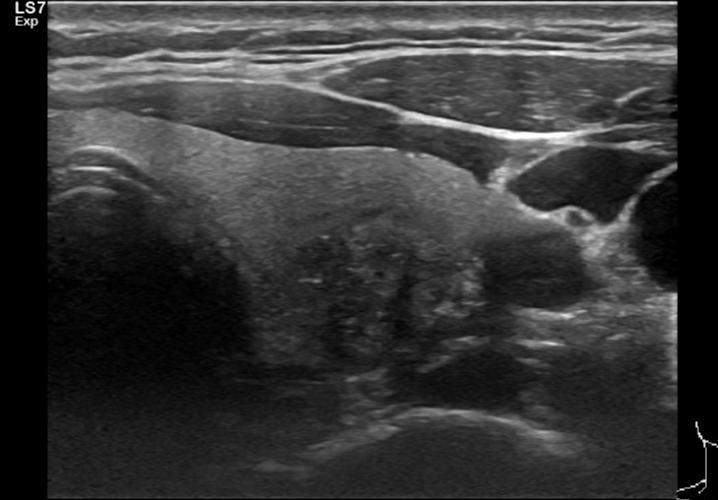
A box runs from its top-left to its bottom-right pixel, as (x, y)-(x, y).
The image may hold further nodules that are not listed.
This is a B-mode ultrasound image of the thyroid gland.
FINDINGS
There is a thyroid nodule at (282, 204)-(496, 371).
BIOPSY
Malignant nodule.